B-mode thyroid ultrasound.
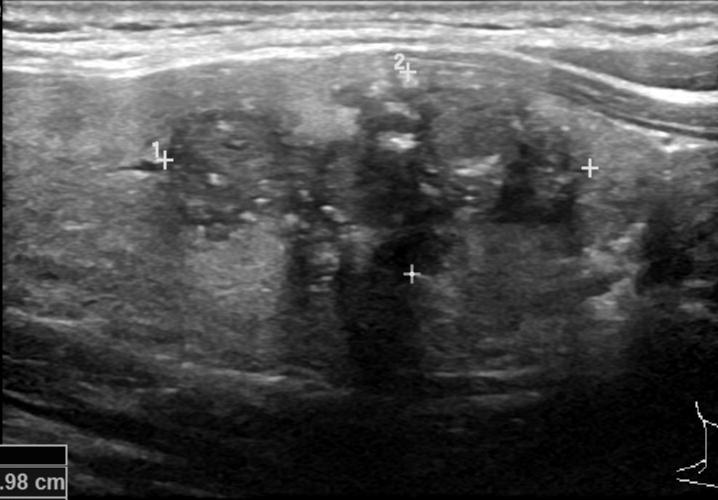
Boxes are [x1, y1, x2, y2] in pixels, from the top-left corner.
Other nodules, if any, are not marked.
{"nodules": [{"box": [176, 61, 579, 283]}], "biopsy": "malignant"}